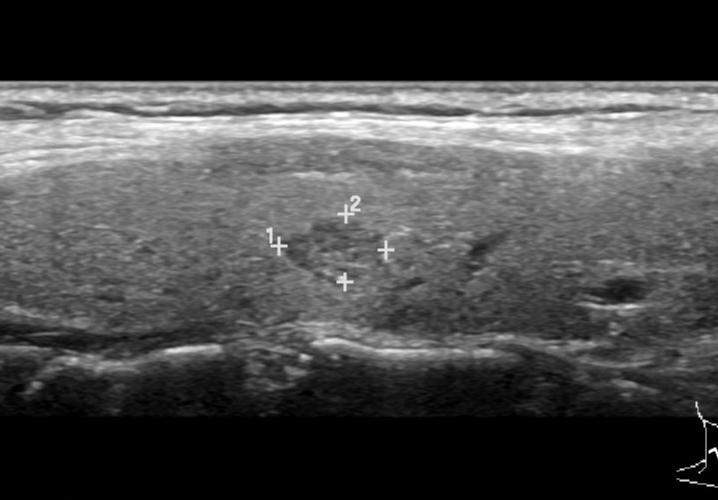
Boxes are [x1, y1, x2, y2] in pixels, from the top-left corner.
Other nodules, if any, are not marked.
B-mode ultrasound of the thyroid.
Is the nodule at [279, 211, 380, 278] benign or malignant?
Benign.